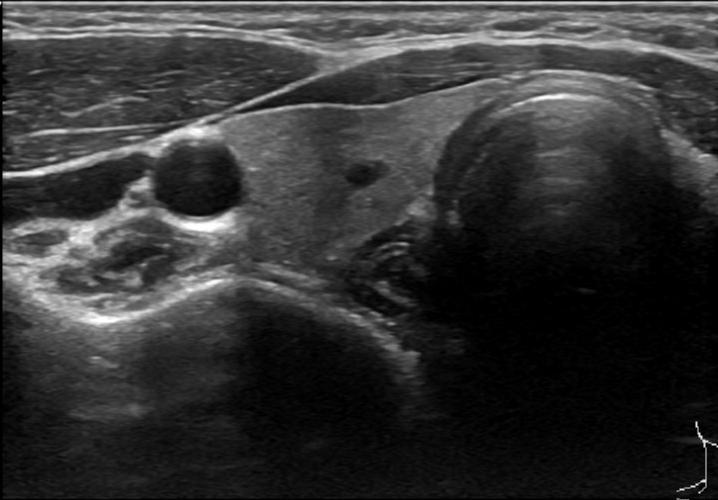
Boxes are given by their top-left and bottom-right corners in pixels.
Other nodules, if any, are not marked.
B-mode ultrasound of the thyroid.
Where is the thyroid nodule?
At (334,148) to (393,198).
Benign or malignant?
It was benign on biopsy.